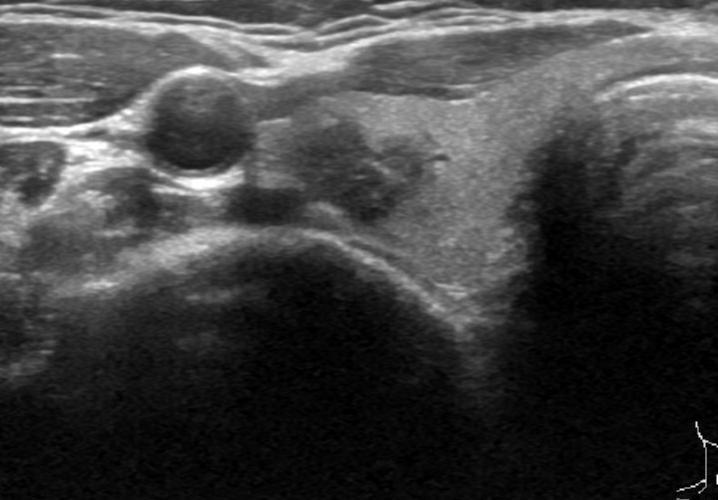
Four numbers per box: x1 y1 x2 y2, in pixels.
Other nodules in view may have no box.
This is a B-mode ultrasound image of the thyroid gland.
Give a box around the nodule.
(280 95 426 230)
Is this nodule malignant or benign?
Biopsy showed a malignant nodule.